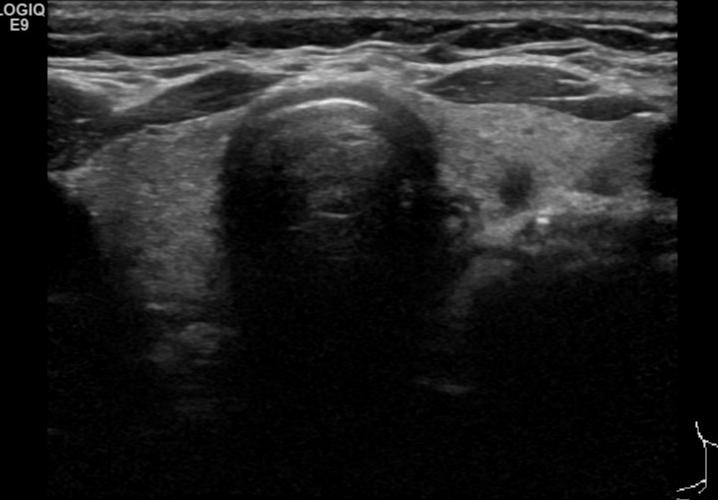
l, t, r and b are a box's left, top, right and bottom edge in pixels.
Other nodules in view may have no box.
Thyroid sonogram, B-mode.
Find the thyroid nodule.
The nodule is at (l=493, t=154, r=539, b=215).
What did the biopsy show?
Biopsy showed a malignant nodule.